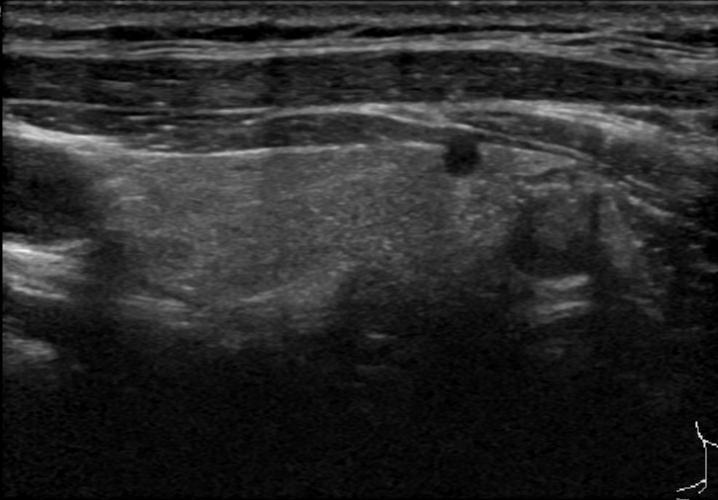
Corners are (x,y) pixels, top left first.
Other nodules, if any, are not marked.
Grey-scale thyroid ultrasound image.
Biopsy-proven benign nodule at (438,132) to (489,181).